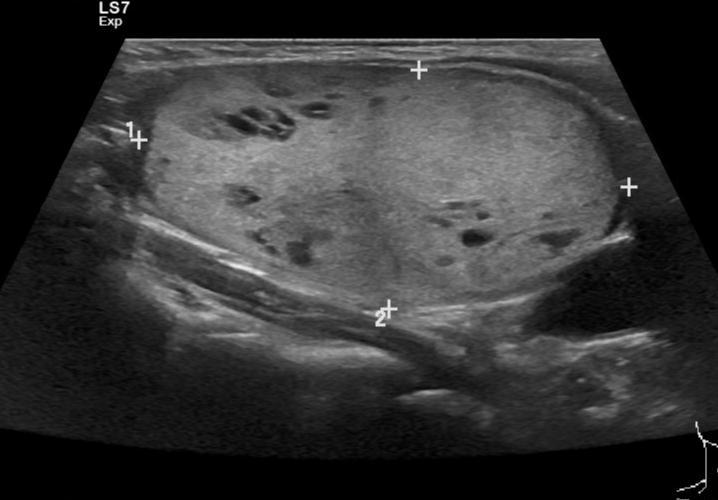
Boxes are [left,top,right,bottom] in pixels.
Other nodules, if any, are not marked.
B-mode ultrasound of the thyroid.
A thyroid nodule is seen at [140,63,630,327]. Biopsy showed it to be benign.